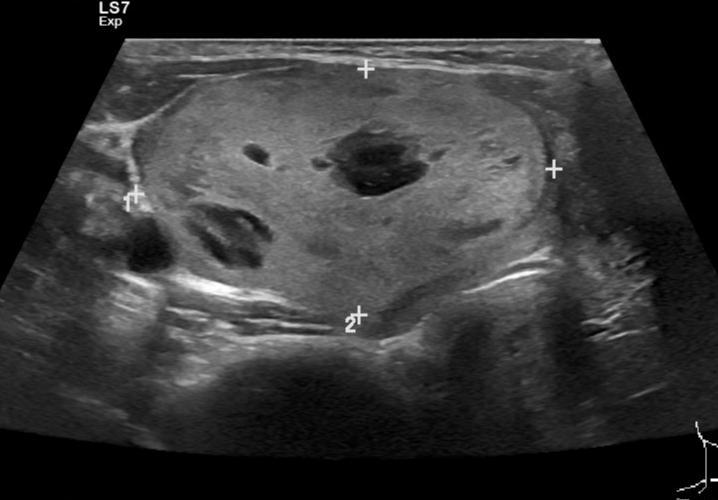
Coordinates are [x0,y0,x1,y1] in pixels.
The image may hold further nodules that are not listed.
This is a B-mode ultrasound image of the thyroid gland.
At [128,61,561,323] there is a thyroid nodule that proved benign on biopsy. It spans about three fifths of the image width.